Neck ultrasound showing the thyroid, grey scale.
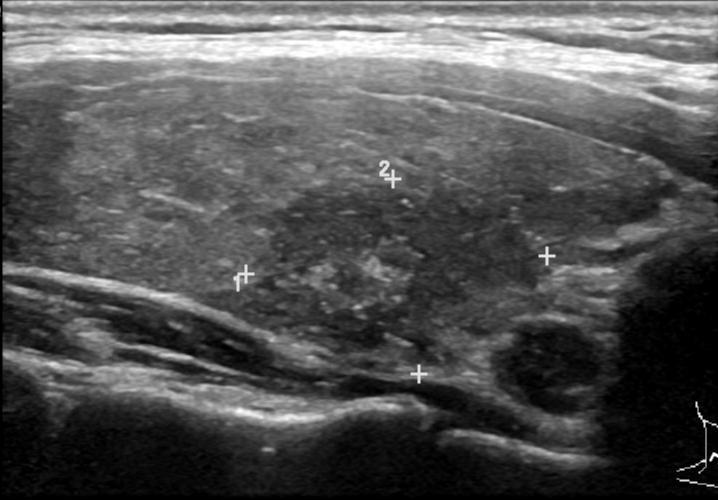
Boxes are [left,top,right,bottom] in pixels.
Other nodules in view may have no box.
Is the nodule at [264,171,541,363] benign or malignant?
Malignant on biopsy.